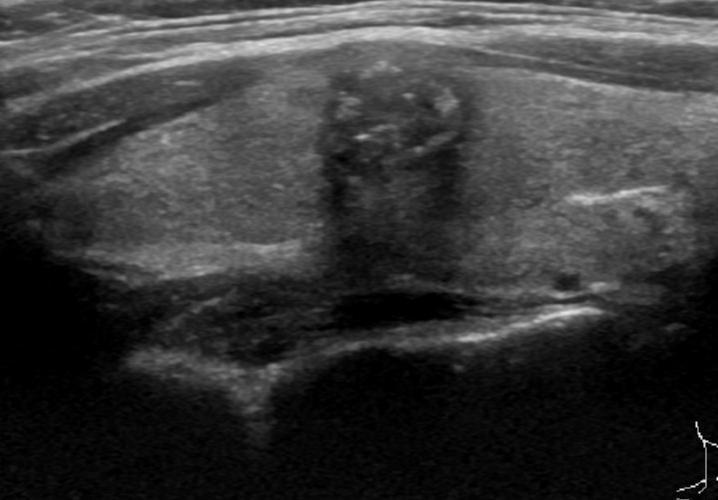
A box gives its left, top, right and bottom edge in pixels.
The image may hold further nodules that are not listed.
Still image from a thyroid ultrasound examination.
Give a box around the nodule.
[301, 52, 472, 183]
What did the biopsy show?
Malignant.